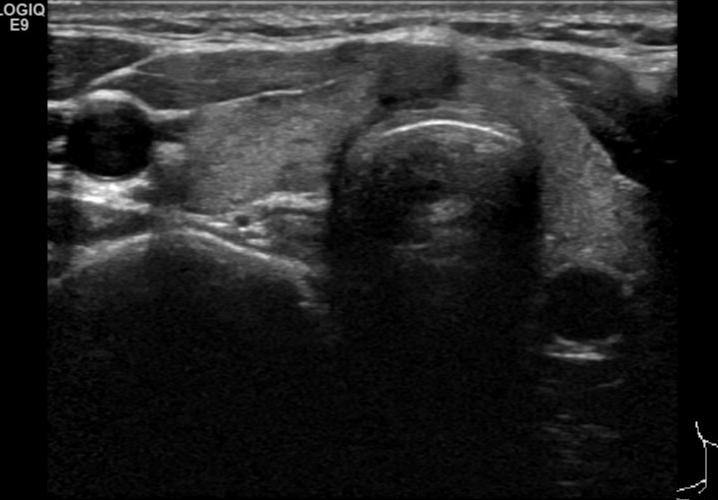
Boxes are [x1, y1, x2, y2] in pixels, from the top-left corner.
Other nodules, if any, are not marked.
B-mode thyroid ultrasound.
Biopsy-proven malignant nodule at [372, 36, 466, 118]. It spans about an eighth of the image width.